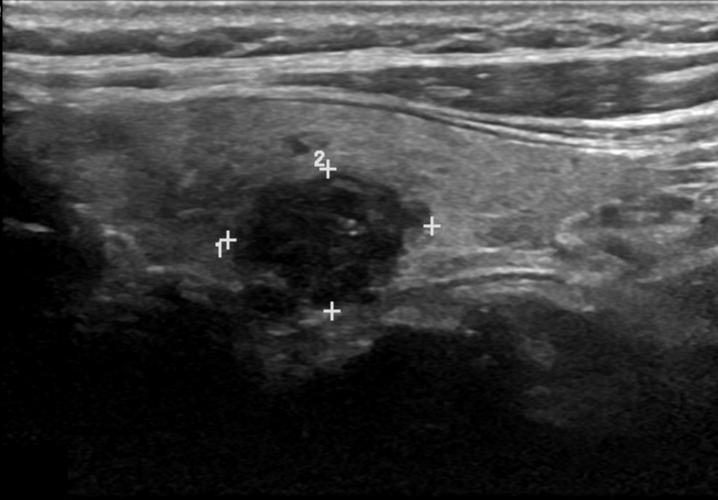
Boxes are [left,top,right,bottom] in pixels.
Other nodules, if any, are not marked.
B-mode ultrasound of the thyroid.
A malignant thyroid nodule, confirmed by biopsy, at [229,168,421,299].